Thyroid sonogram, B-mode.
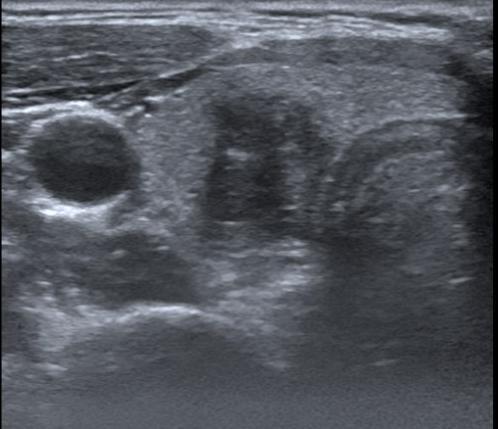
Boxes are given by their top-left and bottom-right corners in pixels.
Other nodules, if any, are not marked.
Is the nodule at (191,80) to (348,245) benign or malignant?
Malignant.